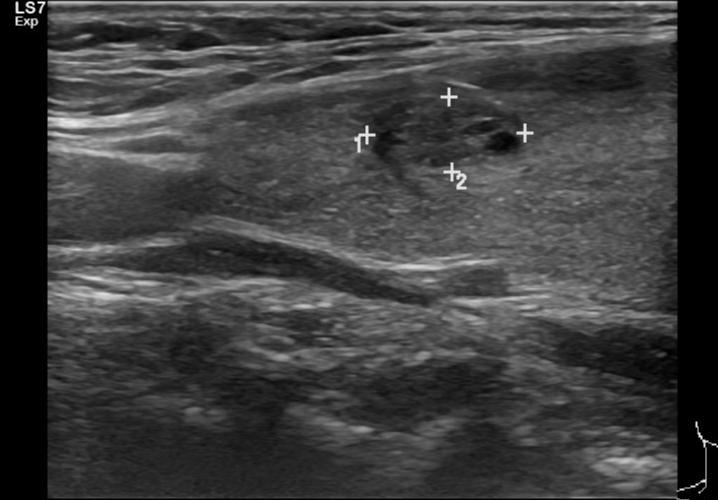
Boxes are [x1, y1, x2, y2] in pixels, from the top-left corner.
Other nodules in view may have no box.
This is a B-mode ultrasound image of the thyroid gland.
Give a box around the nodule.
[367, 93, 520, 171]
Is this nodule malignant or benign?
It was benign on biopsy.